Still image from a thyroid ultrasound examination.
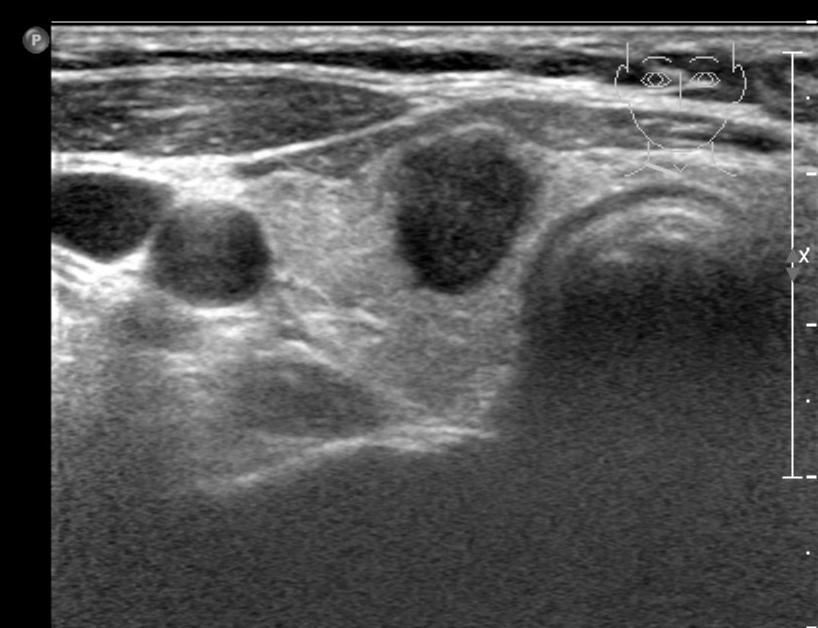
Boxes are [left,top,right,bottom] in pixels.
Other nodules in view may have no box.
{"nodules": [{"box": [375,117,544,301]}], "biopsy": "malignant"}